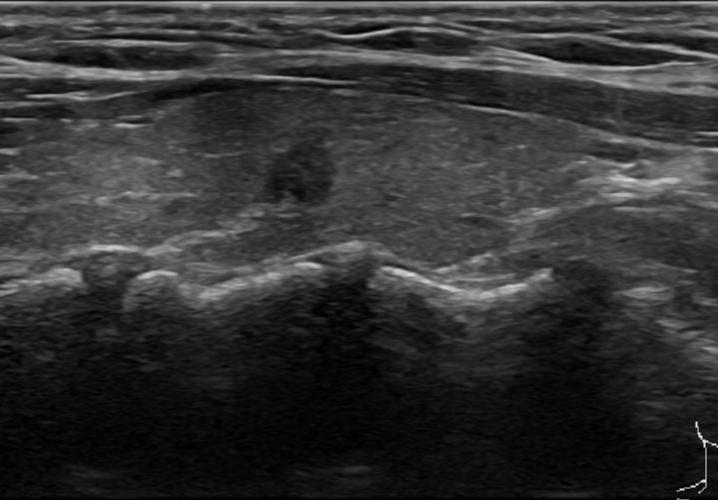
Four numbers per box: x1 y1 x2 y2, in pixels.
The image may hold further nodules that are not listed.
B-mode ultrasound of the thyroid.
Ultrasound: There is a thyroid nodule at (253 127 348 220).
Biopsy: Malignant.